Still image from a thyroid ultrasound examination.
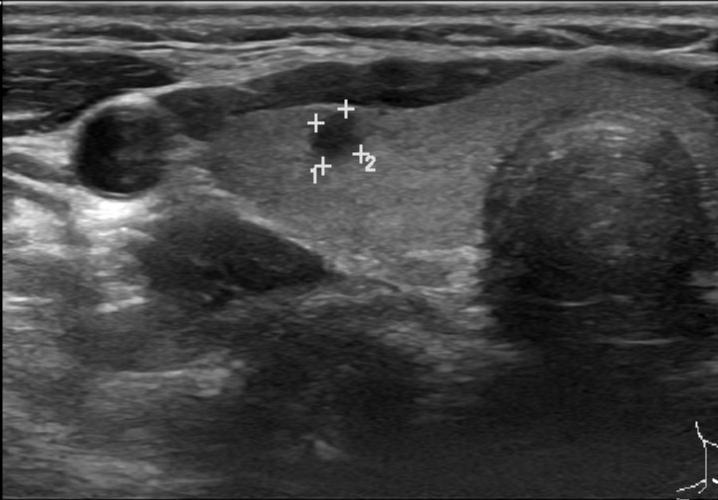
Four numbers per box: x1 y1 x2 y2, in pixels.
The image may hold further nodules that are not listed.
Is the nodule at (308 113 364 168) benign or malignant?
Biopsy showed a malignant nodule.